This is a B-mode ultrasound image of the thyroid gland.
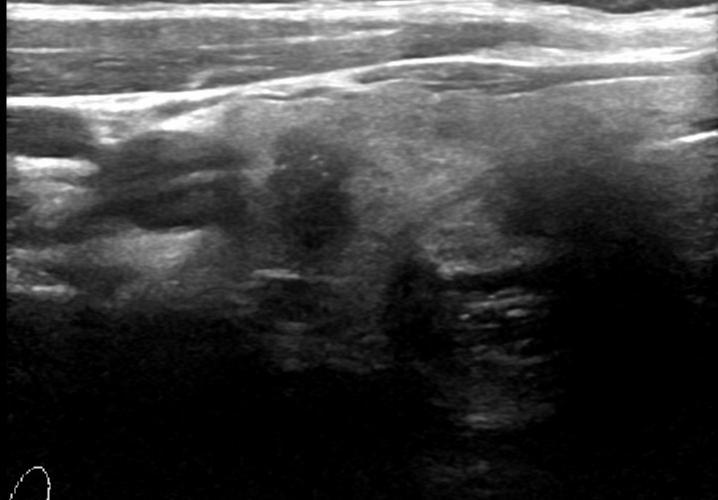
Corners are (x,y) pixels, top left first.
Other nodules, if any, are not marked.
A thyroid nodule is seen at (263,114) to (367,281). Biopsy confirmed a malignant nodule.